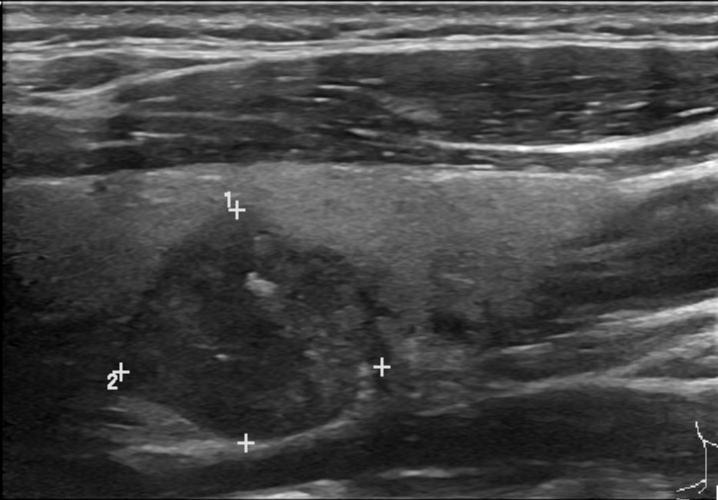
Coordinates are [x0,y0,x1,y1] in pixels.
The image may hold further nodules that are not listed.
Ultrasound of the thyroid gland, two-dimensional grey-scale view.
At [125,210,374,447] there is a thyroid nodule that proved malignant on biopsy.